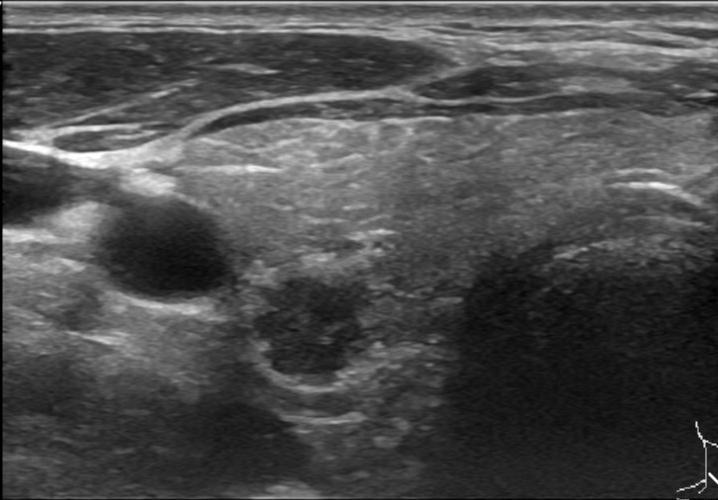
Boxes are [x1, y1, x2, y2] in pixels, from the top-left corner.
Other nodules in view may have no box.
Ultrasound of the thyroid gland, two-dimensional grey-scale view.
{"nodules": [{"box": [243, 261, 393, 382]}], "biopsy": "malignant"}